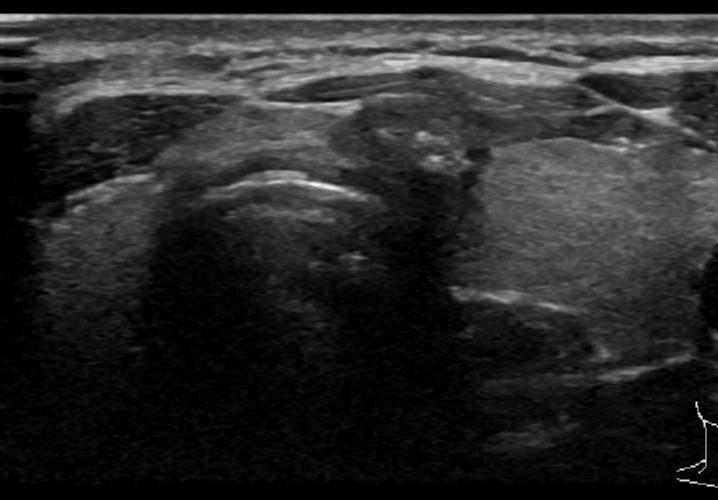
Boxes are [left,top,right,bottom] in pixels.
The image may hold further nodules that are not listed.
B-mode thyroid ultrasound.
A malignant thyroid nodule, confirmed by biopsy, at [331,81,490,194].